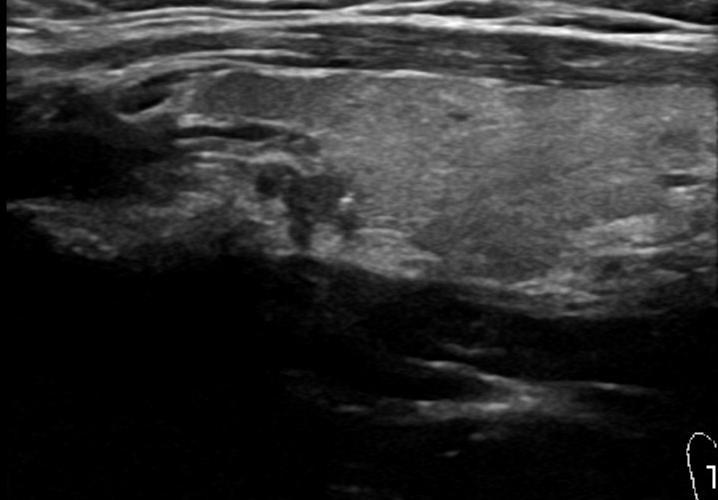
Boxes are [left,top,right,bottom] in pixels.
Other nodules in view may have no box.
B-mode ultrasound of the thyroid.
A nodule lies at [249,155,358,251]. Biopsy result: malignant.